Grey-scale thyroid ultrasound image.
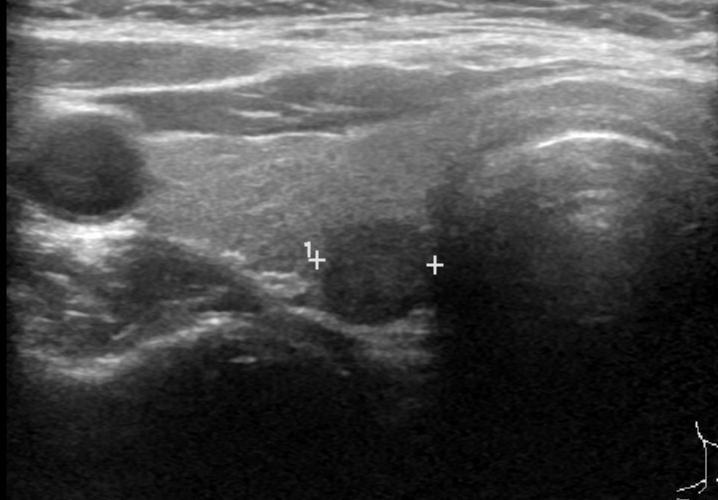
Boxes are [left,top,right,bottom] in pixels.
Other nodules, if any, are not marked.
A thyroid nodule occupies [321,221,433,325]. Biopsy confirmed a malignant nodule.